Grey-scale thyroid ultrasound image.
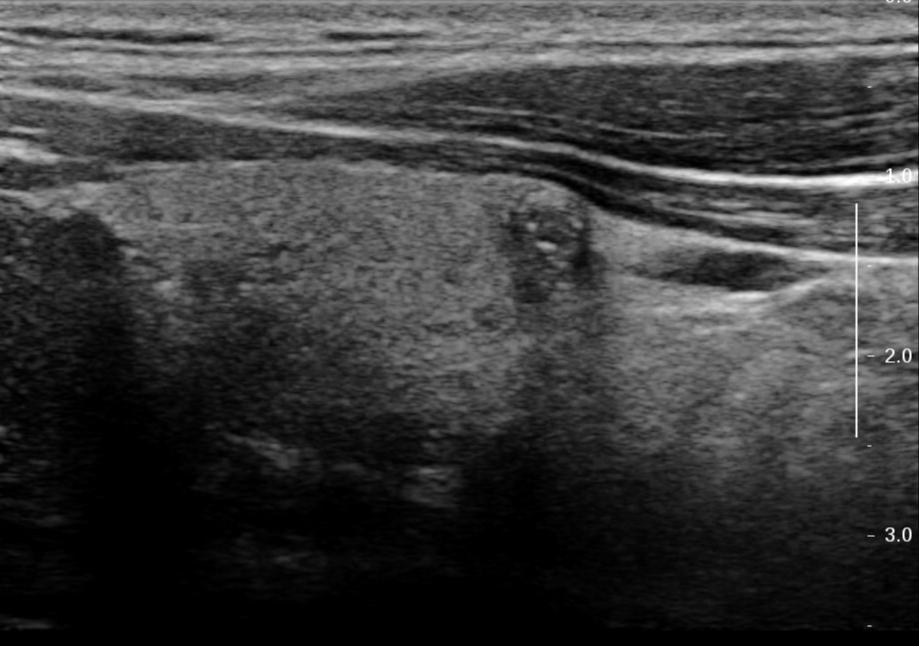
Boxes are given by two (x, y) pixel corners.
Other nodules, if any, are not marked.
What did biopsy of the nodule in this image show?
Biopsy showed a malignant nodule.
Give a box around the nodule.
(478, 185)-(608, 329)